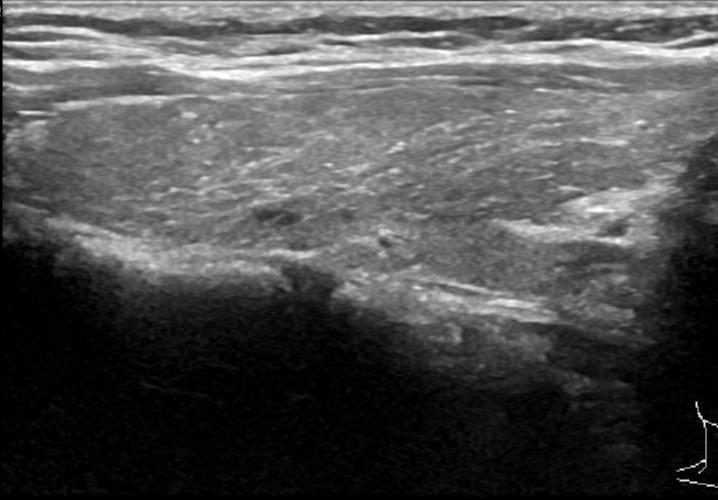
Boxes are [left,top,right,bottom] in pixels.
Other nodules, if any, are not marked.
This is a B-mode ultrasound image of the thyroid gland.
Ultrasound: There is a thyroid nodule at [244,192,309,239].
Biopsy: Benign nodule.